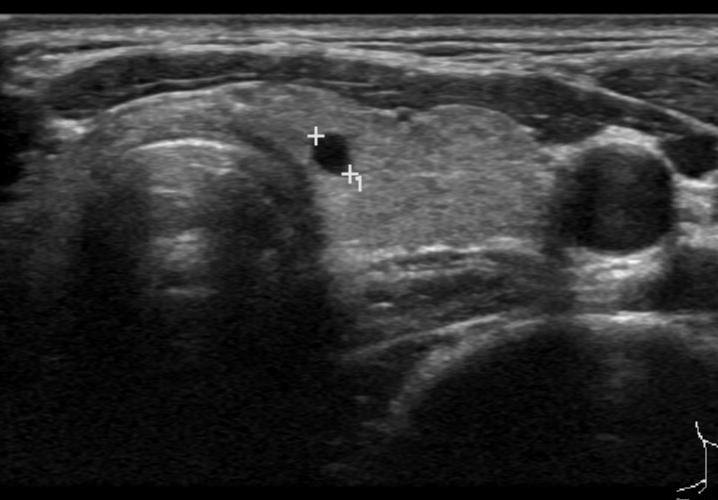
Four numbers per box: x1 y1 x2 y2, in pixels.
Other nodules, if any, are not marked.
Still image from a thyroid ultrasound examination.
Nodule: (306 130 354 181)
Biopsy result: benign